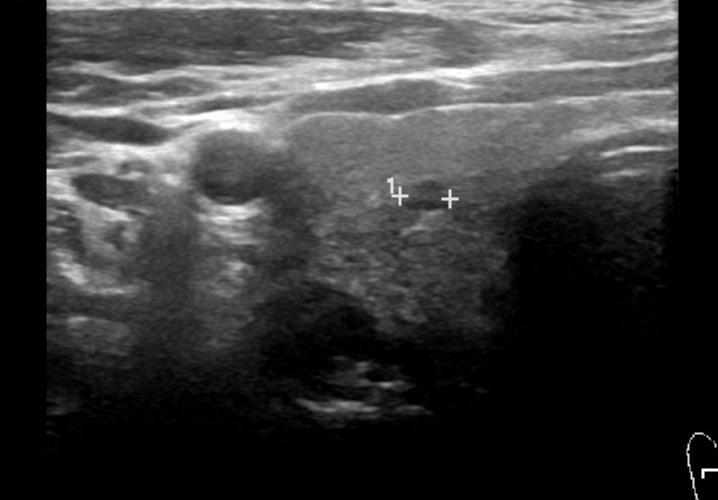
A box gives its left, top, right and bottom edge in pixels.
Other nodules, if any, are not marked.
Still image from a thyroid ultrasound examination.
Biopsy-proven benign nodule at [400, 174, 448, 219].